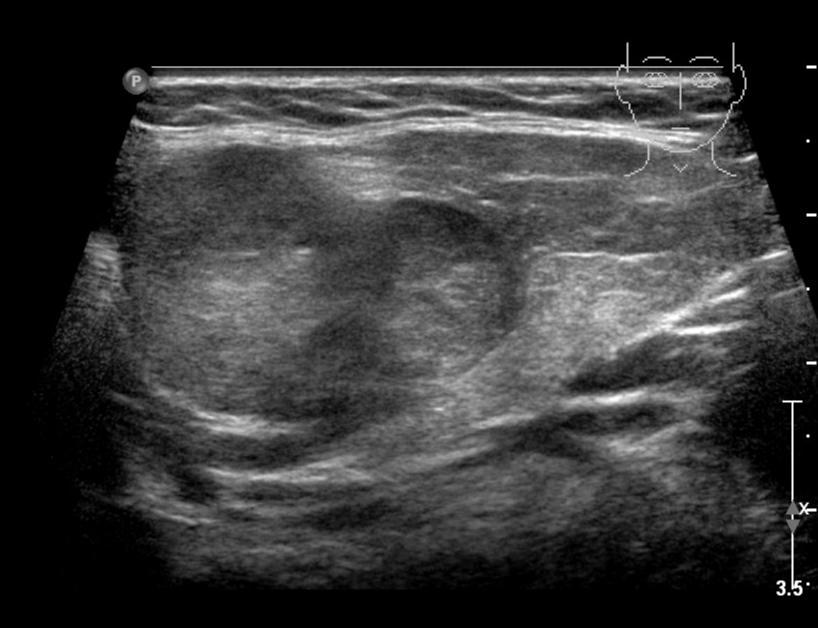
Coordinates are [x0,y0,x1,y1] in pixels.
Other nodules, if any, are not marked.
B-mode ultrasound of the thyroid.
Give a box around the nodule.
At [107,130,541,458].
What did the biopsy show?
Biopsy showed a malignant nodule.